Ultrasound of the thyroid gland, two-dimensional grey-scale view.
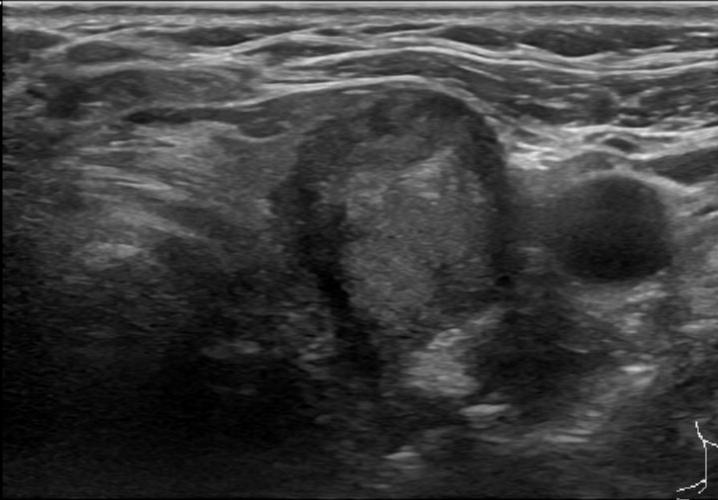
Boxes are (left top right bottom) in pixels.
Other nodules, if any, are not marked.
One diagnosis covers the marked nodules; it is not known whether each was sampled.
FINDINGS
Two nodules are marked, from left to right: (275 86 522 360); (457 284 619 426).
DIAGNOSIS
Malignant (one diagnosis for the nodules together).